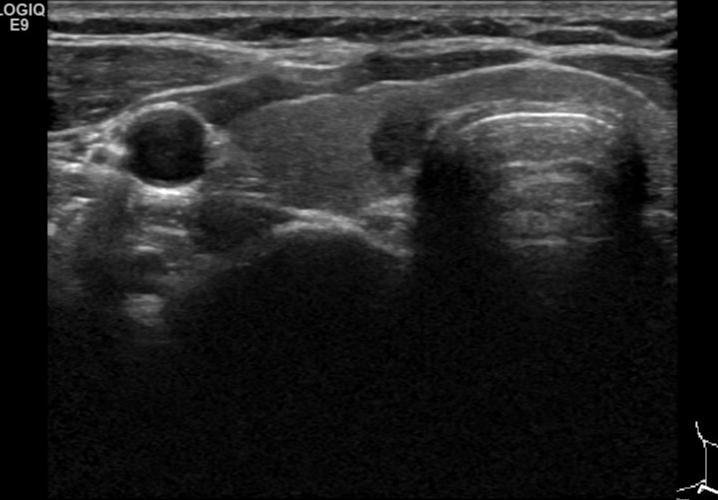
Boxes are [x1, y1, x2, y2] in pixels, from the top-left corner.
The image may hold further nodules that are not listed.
Still image from a thyroid ultrasound examination.
There is a thyroid nodule at [366, 93, 438, 188]. Its width is about a tenth of the image's. It was malignant on biopsy.